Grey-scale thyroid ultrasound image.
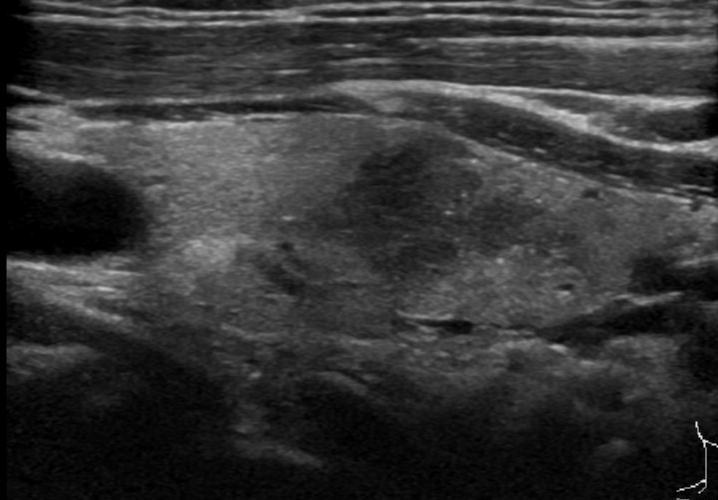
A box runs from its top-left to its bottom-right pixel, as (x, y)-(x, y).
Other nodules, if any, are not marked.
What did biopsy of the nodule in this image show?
Biopsy showed a malignant nodule.
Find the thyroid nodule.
The nodule is at (304, 126)-(559, 288).